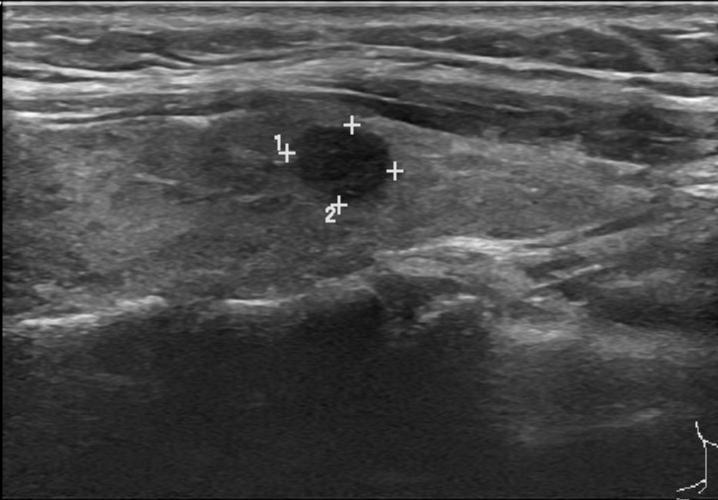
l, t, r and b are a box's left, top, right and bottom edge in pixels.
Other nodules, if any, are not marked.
Thyroid sonogram, B-mode.
Finding: A nodule lies at (l=289, t=118, r=392, b=204).
Outcome: Malignant nodule.